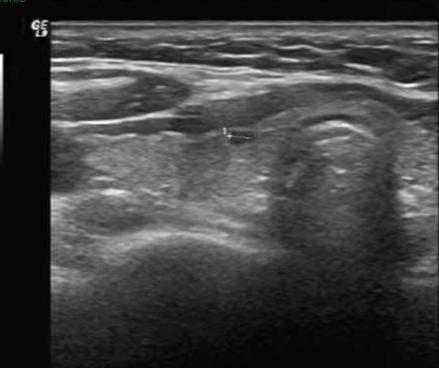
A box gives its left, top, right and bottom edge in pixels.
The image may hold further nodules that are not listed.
Still image from a thyroid ultrasound examination.
biopsy: benign
nodule box: [228, 126, 258, 155]